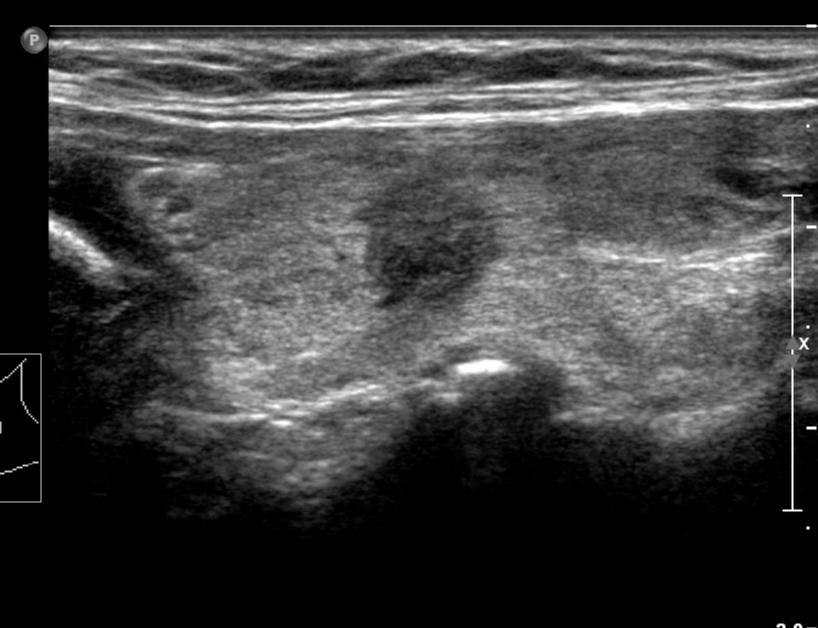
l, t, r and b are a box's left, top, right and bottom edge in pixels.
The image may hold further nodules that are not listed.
B-mode thyroid ultrasound.
A malignant thyroid nodule, confirmed by biopsy, at (l=344, t=158, r=512, b=313).